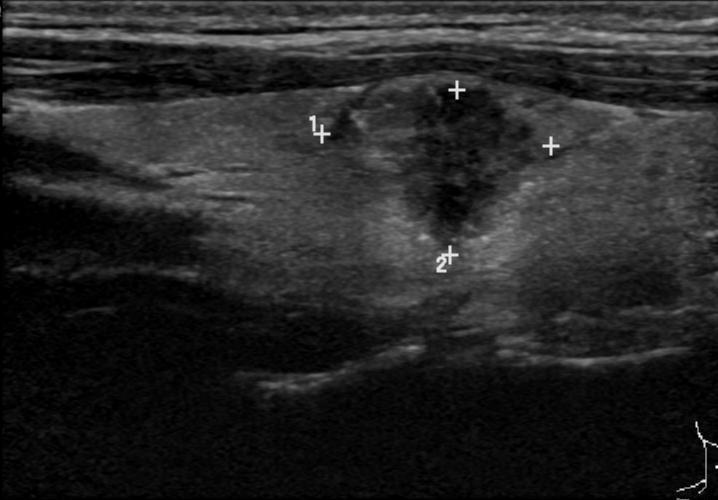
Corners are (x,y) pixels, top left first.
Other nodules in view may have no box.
Thyroid sonogram, B-mode.
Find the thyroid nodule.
(331,83) to (549,252)
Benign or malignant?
It was malignant on biopsy.